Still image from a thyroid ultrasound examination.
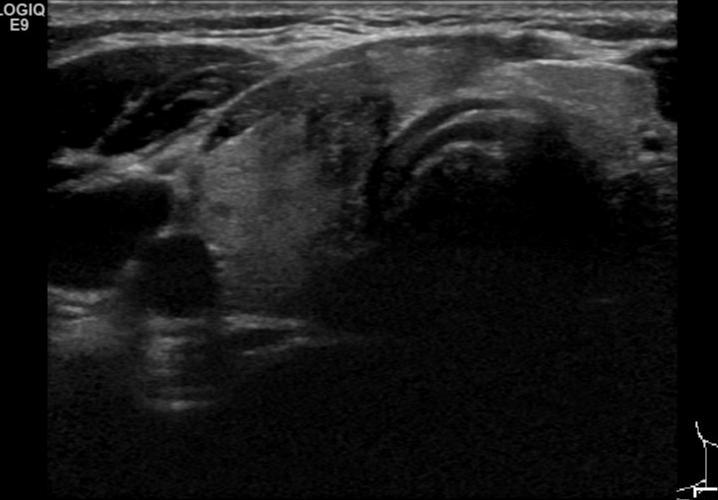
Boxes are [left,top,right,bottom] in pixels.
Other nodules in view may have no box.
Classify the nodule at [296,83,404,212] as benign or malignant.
Malignant.